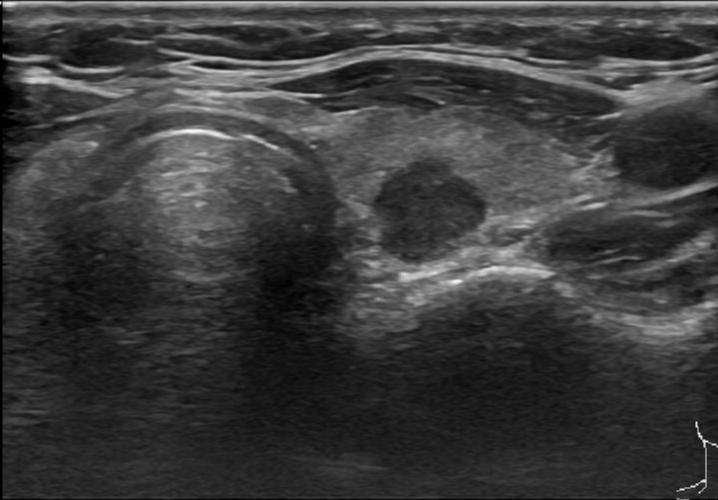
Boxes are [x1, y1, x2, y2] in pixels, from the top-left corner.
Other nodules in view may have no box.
This is a B-mode ultrasound image of the thyroid gland.
{"nodules": [{"box": [356, 146, 498, 272]}], "biopsy": "malignant"}